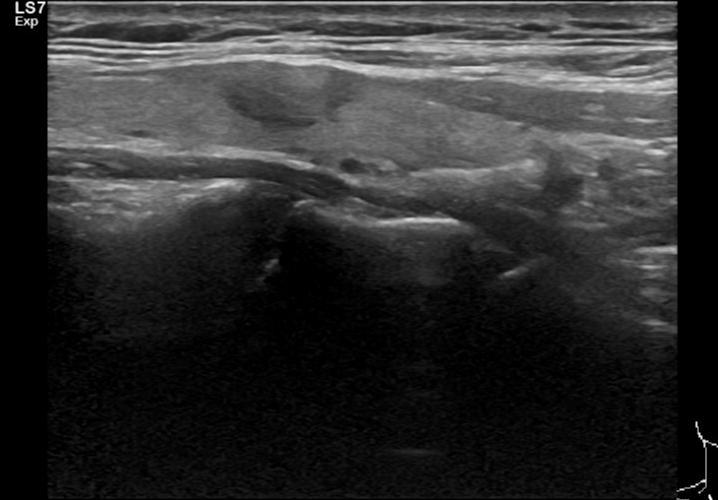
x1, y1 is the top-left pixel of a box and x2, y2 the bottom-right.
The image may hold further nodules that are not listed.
This is a B-mode ultrasound image of the thyroid gland.
Pathology: benign
Location: (x1=217 y1=57 x2=373 y2=127)